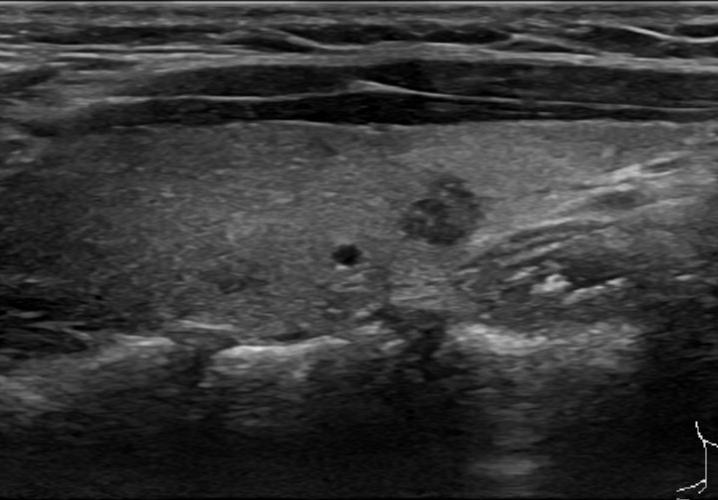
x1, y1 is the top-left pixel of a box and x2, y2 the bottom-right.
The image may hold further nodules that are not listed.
B-mode ultrasound of the thyroid.
Findings: A nodule lies at (x1=394 y1=163 x2=483 y2=249).
Pathology: Malignant nodule.